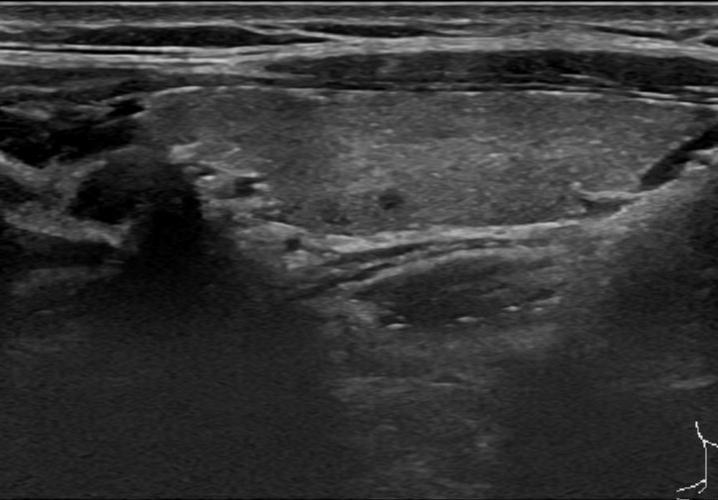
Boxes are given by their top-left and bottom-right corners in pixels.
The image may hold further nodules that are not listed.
B-mode ultrasound of the thyroid.
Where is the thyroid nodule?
(368,183) to (410,212)
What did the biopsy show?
Benign on biopsy.